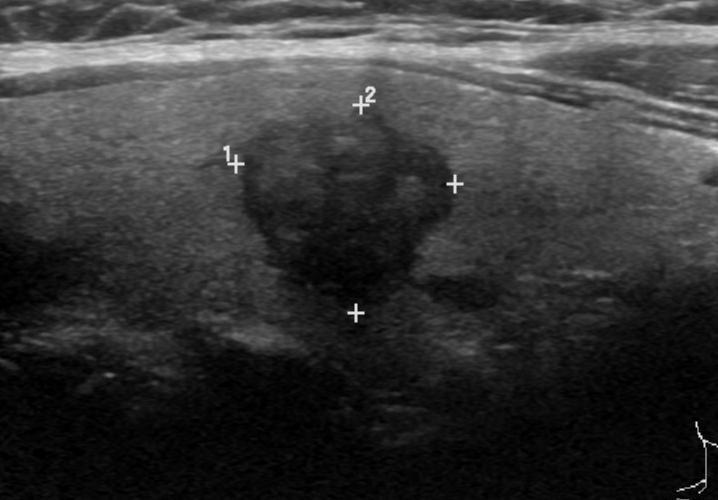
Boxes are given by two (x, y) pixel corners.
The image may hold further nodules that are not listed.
Grey-scale thyroid ultrasound image.
Nodule: (237, 101)-(449, 306)
Biopsy result: malignant